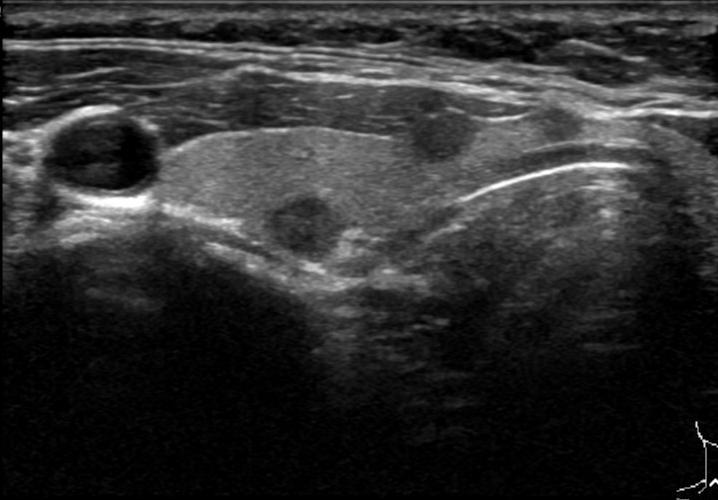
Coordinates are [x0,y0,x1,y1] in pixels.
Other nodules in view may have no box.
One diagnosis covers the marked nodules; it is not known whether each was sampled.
This is a B-mode ultrasound image of the thyroid gland.
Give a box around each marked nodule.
[260,184,344,262]; [401,99,481,173] (left to right).
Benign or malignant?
One diagnosis is recorded for this image: malignant.